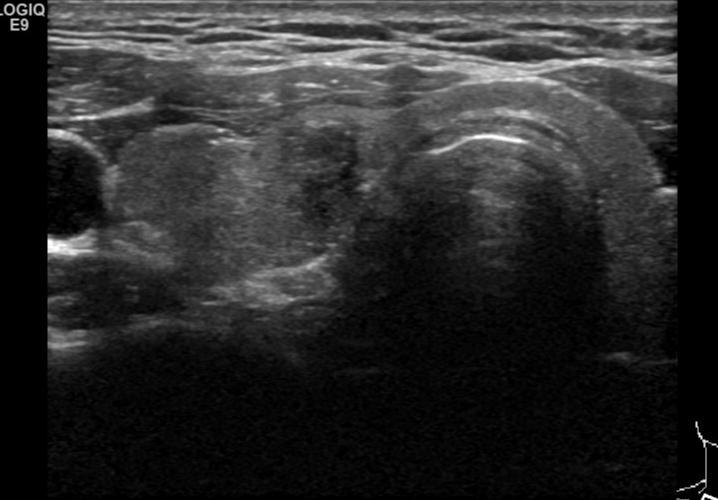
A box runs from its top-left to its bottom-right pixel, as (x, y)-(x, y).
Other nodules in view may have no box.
Thyroid sonogram, B-mode.
Finding: A thyroid nodule occupies (287, 115)-(362, 236).
Outcome: Malignant.